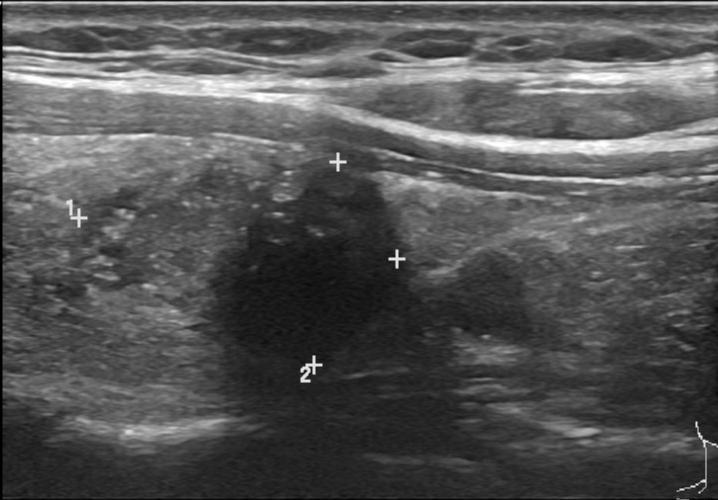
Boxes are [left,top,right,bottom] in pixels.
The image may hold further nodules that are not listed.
B-mode thyroid ultrasound.
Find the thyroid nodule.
[88,148,410,349]
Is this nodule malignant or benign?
It was malignant on biopsy.